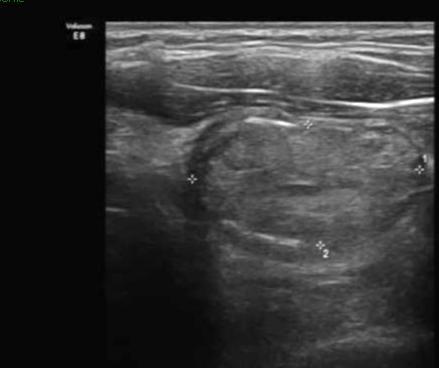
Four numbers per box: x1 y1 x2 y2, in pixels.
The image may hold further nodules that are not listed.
Neck ultrasound showing the thyroid, grey scale.
A benign thyroid nodule, confirmed by biopsy, at (179 105 435 267).